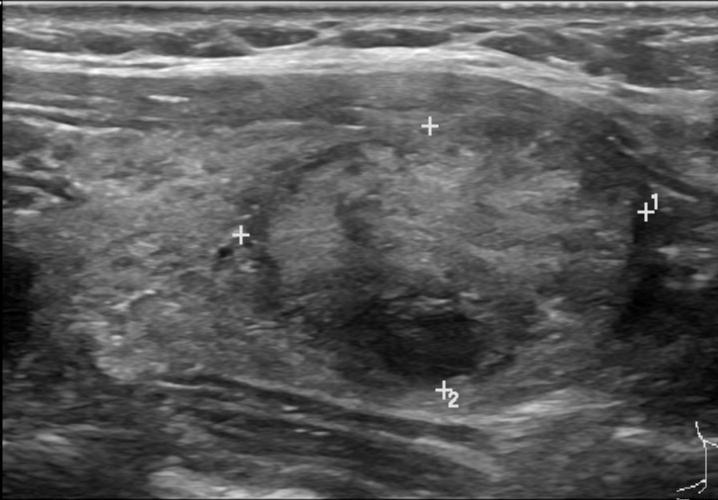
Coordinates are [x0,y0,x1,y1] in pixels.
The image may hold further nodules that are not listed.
Thyroid sonogram, B-mode.
A nodule lies at [241,117,650,386]. Benign on biopsy.